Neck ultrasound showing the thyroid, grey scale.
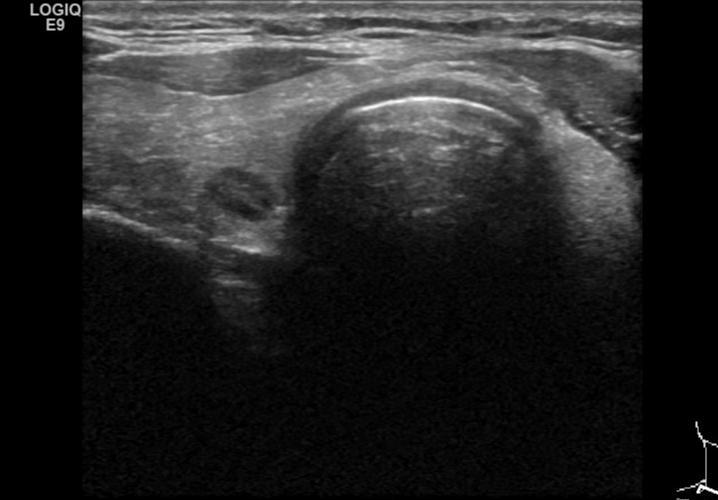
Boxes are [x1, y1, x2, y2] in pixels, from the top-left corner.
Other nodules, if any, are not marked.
{"nodules": [{"box": [195, 160, 292, 226]}], "biopsy": "malignant"}